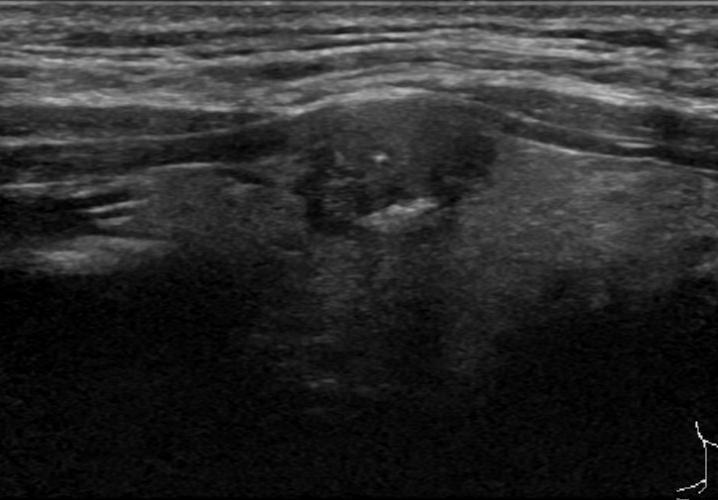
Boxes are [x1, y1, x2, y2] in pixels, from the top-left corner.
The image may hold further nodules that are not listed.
Neck ultrasound showing the thyroid, grey scale.
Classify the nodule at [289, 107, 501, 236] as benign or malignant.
Malignant on biopsy.